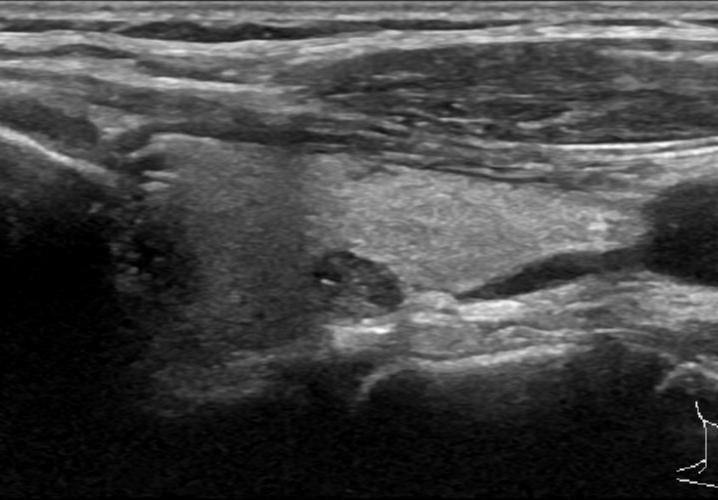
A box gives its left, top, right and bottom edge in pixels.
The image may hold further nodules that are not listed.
Still image from a thyroid ultrasound examination.
The nodule is at [300, 243, 404, 328]. Its width is about an eighth of the image's. It was malignant on biopsy.